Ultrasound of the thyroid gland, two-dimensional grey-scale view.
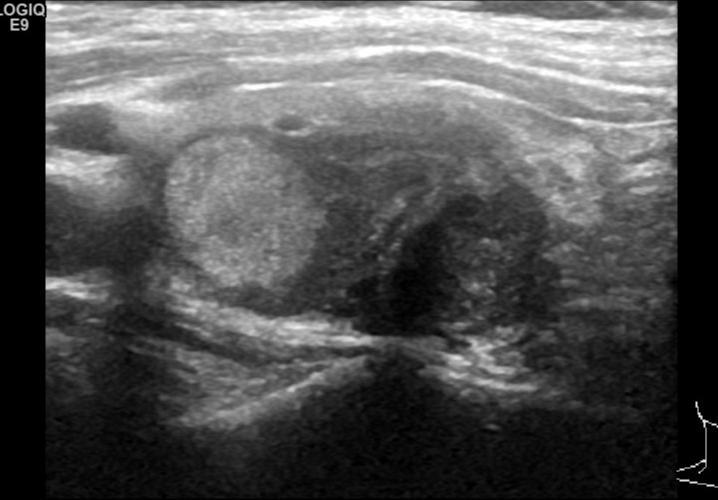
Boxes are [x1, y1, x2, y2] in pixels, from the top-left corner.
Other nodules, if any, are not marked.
There is a thyroid nodule at [161, 93, 564, 349]. Biopsy confirmed a malignant nodule.